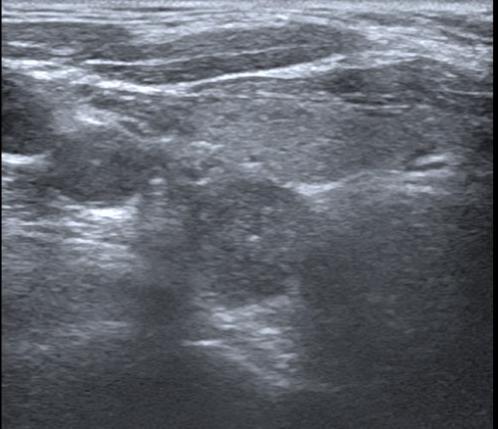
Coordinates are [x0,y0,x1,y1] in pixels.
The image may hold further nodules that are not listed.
This is a B-mode ultrasound image of the thyroid gland.
FINDINGS
There is a thyroid nodule at [173,172,328,318].
BIOPSY
Malignant nodule.